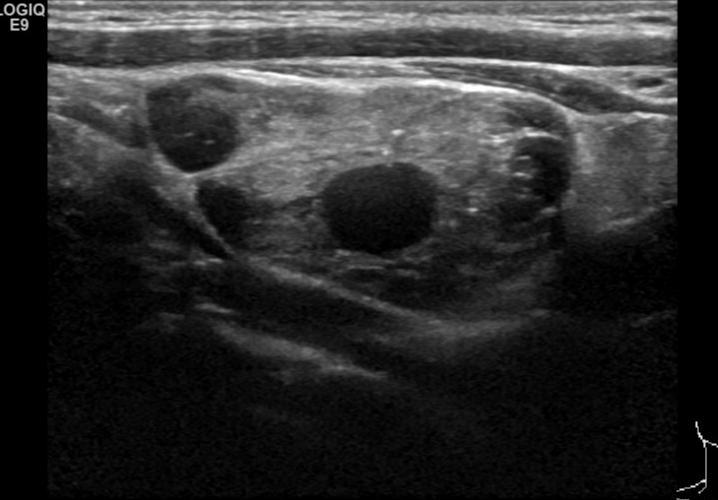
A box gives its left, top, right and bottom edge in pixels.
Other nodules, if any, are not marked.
This is a B-mode ultrasound image of the thyroid gland.
A thyroid nodule occupies [135, 56, 591, 290]. The biopsy-confirmed diagnosis is benign.